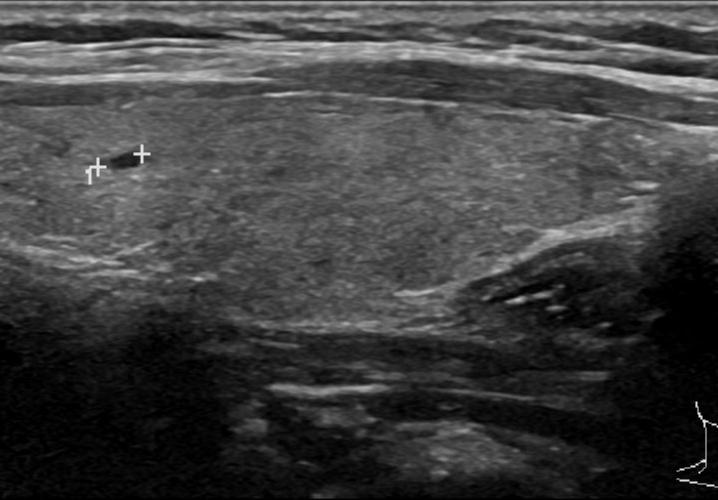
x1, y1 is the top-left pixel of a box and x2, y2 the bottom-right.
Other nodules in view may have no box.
Grey-scale thyroid ultrasound image.
A thyroid nodule is seen at (x1=100 y1=146 x2=142 y2=178). It was benign on biopsy.